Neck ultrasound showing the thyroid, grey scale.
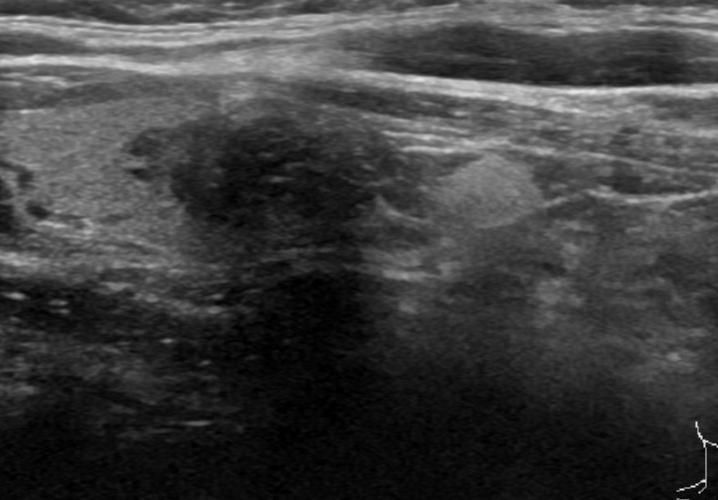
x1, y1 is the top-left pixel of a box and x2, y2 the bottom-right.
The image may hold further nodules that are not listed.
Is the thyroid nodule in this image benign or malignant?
Malignant.
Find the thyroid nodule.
At (x1=158 y1=83 x2=394 y2=259).